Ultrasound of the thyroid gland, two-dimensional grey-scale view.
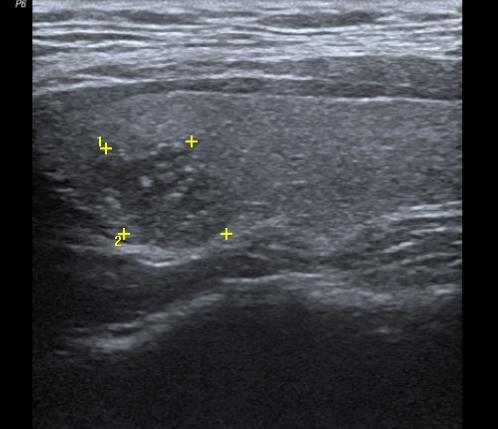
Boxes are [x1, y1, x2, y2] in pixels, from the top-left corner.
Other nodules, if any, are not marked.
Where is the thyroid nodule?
The nodule is at [100, 154, 229, 254].
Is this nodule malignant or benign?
Malignant on biopsy.